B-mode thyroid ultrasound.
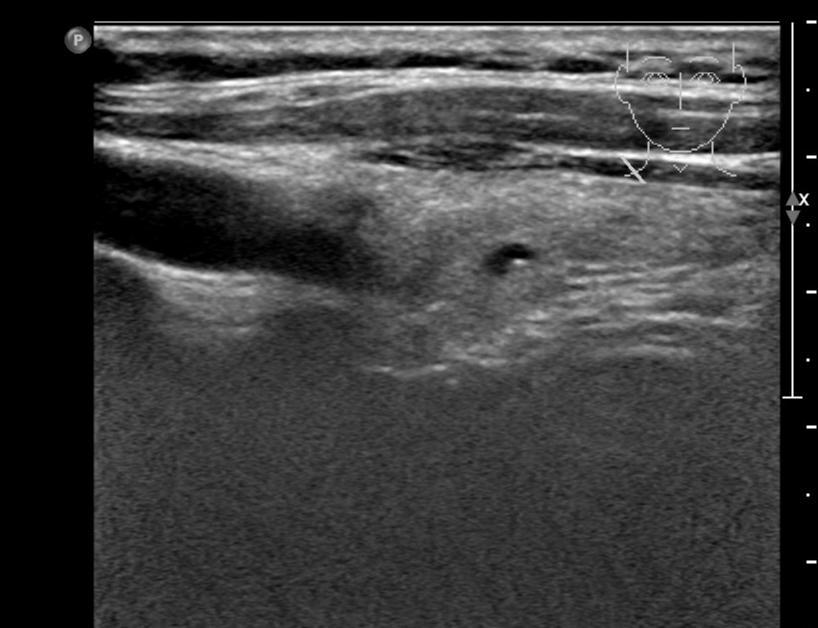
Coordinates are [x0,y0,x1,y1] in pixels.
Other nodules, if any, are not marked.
Biopsy-proven benign nodule at [475,237,546,282].